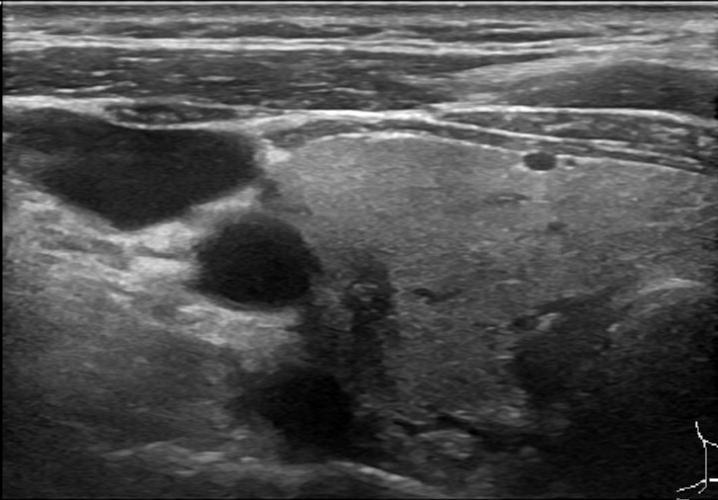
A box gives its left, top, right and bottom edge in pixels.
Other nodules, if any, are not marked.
This is a B-mode ultrasound image of the thyroid gland.
Biopsy-proven malignant nodule at [343, 260, 396, 342]. Its width is under a tenth of the image's.